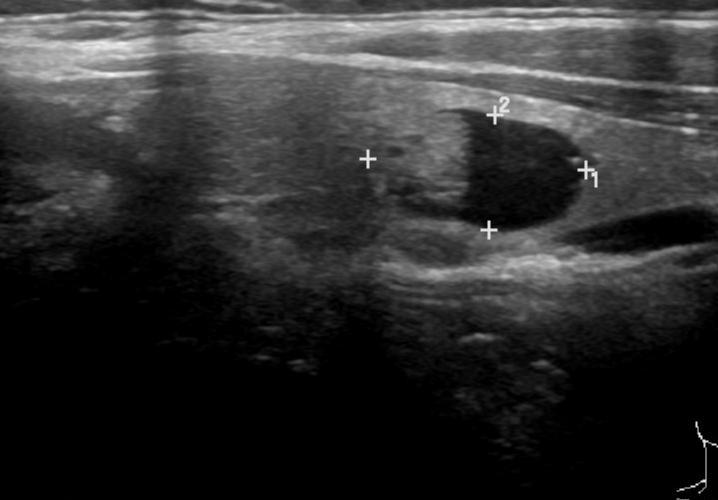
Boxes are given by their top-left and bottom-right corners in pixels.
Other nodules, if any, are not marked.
Ultrasound of the thyroid gland, two-dimensional grey-scale view.
A nodule lies at (373,105) to (581,227). It was benign on biopsy.